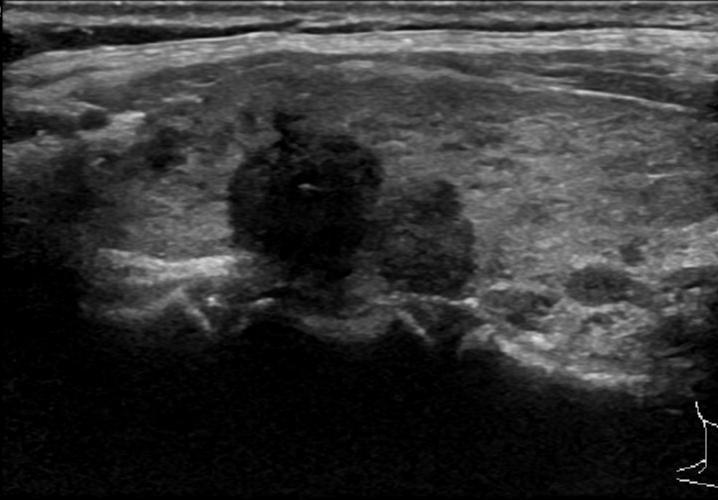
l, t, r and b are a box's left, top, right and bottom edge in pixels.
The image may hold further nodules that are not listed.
Grey-scale thyroid ultrasound image.
Ultrasound: A thyroid nodule occupies (l=211, t=114, r=394, b=294). Its width is about a quarter of the image's.
Biopsy: Malignant nodule.